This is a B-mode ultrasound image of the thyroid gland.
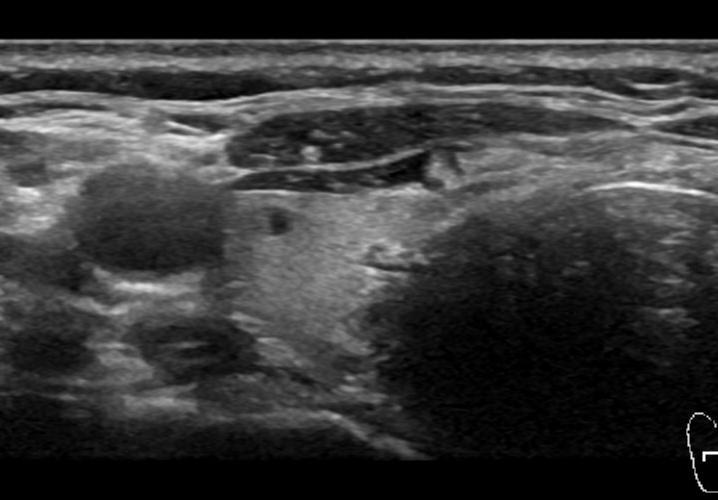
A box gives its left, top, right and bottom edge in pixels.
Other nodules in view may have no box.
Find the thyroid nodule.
At [251, 200, 301, 238].
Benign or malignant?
It was benign on biopsy.